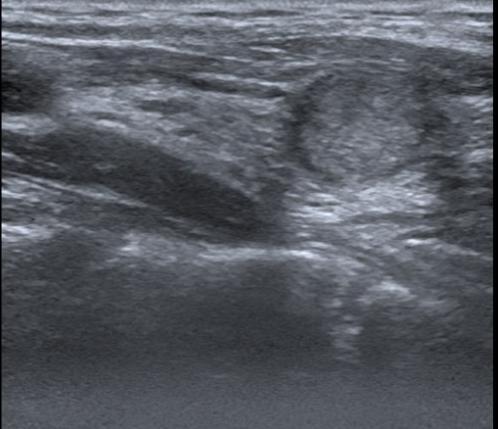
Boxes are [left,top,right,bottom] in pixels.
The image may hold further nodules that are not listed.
Still image from a thyroid ultrasound examination.
A thyroid nodule occupies [284,51,447,189]. It was malignant on biopsy.